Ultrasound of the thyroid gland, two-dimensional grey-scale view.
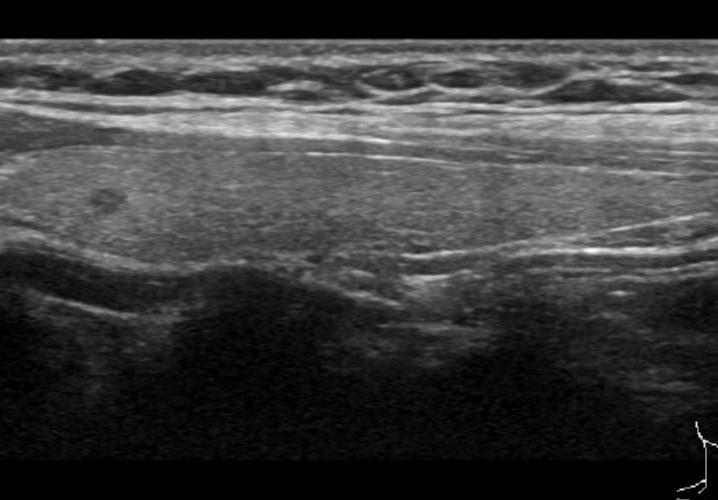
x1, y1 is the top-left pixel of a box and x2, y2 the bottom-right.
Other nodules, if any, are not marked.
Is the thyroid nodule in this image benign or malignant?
Benign on biopsy.
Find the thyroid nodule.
(x1=82 y1=185 x2=131 y2=216)